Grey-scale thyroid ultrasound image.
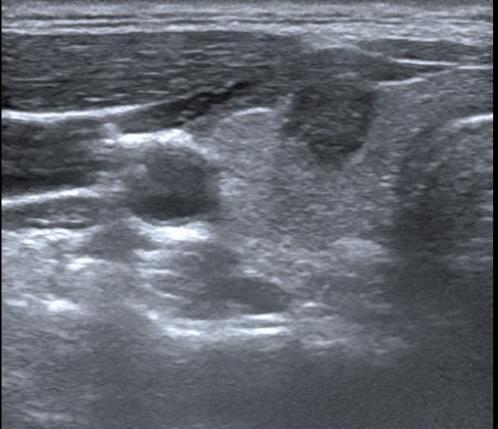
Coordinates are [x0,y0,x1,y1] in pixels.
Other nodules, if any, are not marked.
Biopsy result: malignant
Nodule: [282,72,395,167]